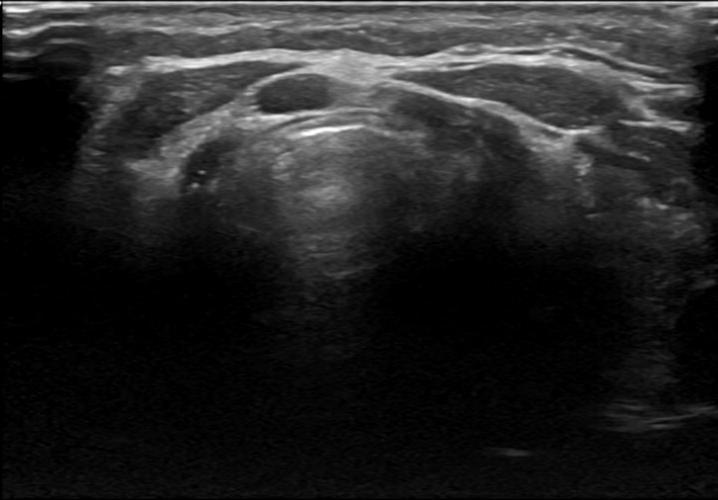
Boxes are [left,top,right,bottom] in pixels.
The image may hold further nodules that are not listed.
This is a B-mode ultrasound image of the thyroid gland.
{"nodules": [{"box": [244,67,348,122]}], "biopsy": "benign"}